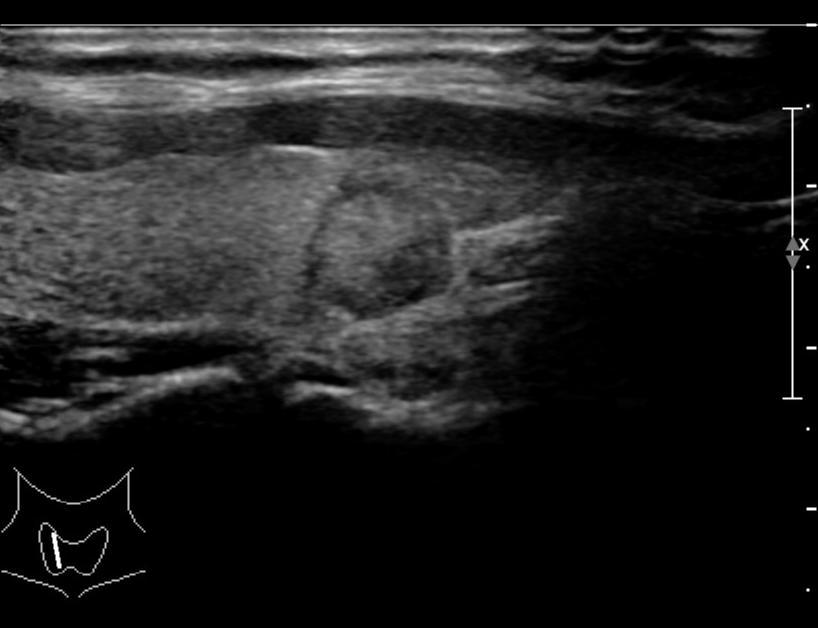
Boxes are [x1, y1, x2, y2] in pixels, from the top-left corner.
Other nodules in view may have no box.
B-mode thyroid ultrasound.
Finding: A thyroid nodule is seen at [295, 171, 460, 327].
Outcome: Malignant nodule.